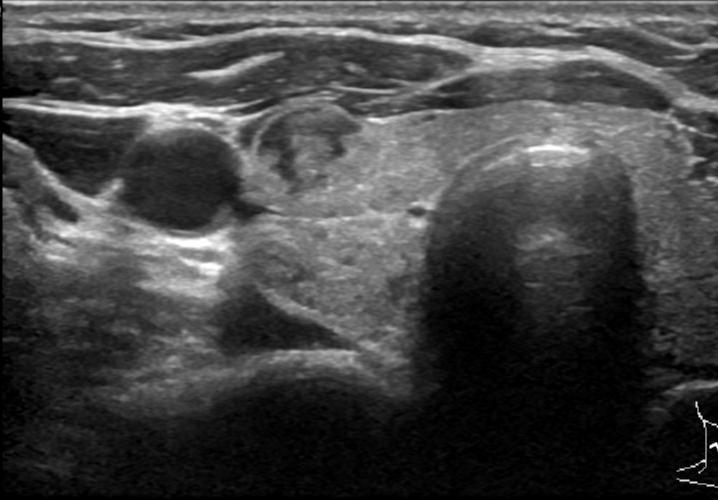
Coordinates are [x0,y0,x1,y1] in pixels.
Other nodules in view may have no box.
This is a B-mode ultrasound image of the thyroid gland.
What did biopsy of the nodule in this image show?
Malignant on biopsy.
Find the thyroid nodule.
[239,94,369,190]